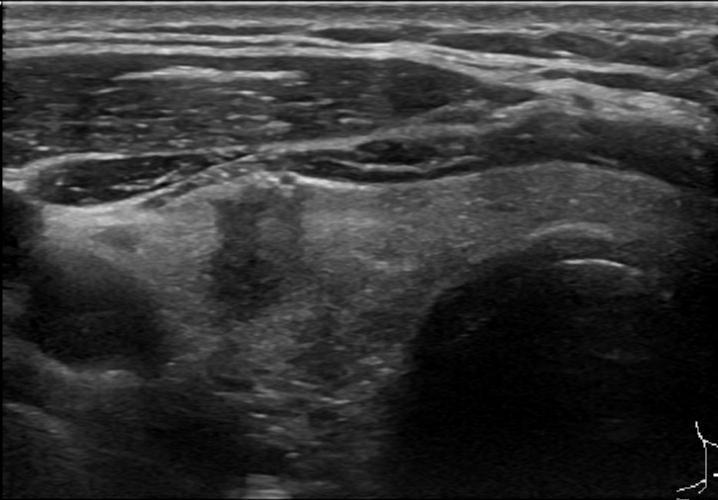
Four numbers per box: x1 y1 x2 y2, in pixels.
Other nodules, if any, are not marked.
Ultrasound of the thyroid gland, two-dimensional grey-scale view.
Biopsy result: malignant
Nodule: (195 175 313 324)